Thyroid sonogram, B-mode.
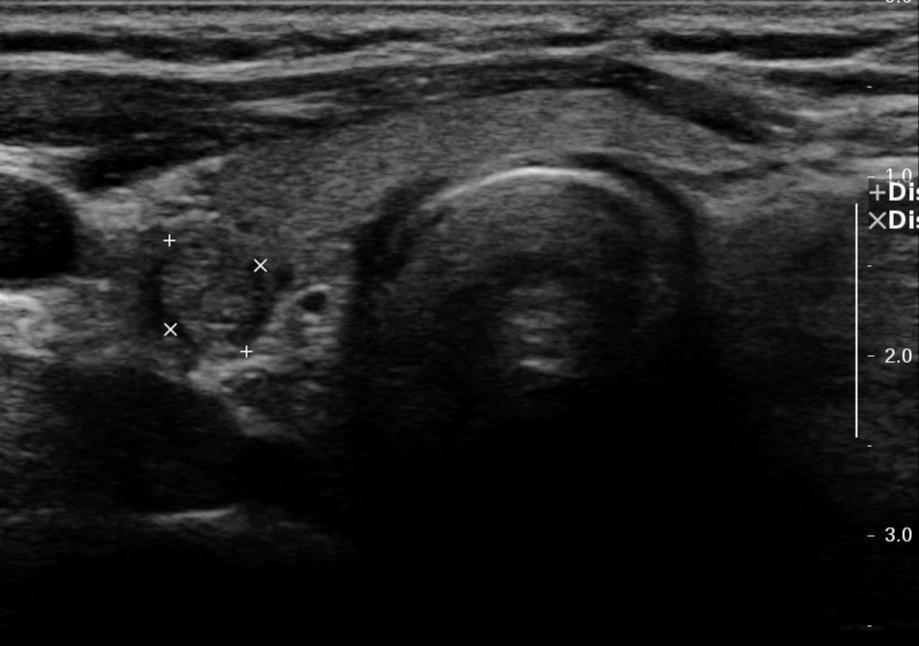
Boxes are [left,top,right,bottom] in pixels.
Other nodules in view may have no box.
A nodule lies at [140,232,270,333]. The biopsy-confirmed diagnosis is benign.